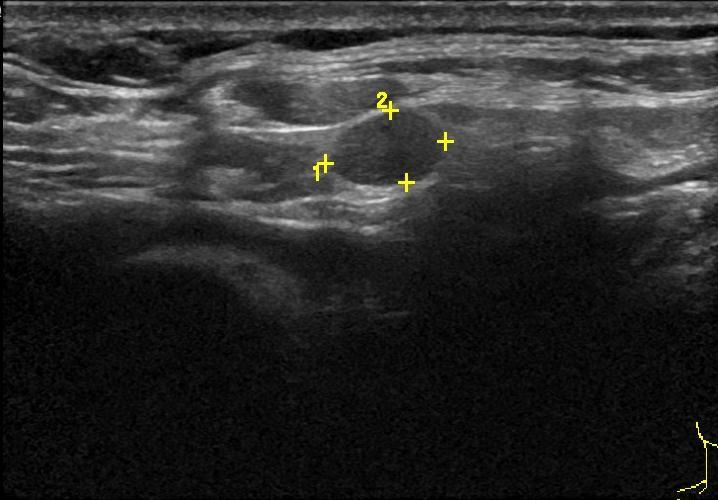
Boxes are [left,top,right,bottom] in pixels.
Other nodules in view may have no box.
This is a B-mode ultrasound image of the thyroid gland.
Findings: A thyroid nodule is seen at [331,115,441,185].
Pathology: Benign nodule.